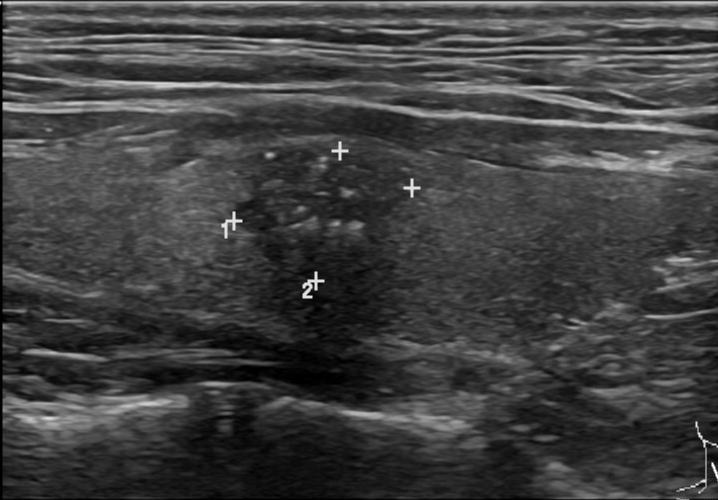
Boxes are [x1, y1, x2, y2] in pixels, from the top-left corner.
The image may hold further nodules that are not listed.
Neck ultrasound showing the thyroid, grey scale.
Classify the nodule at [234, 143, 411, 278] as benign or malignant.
It was malignant on biopsy.